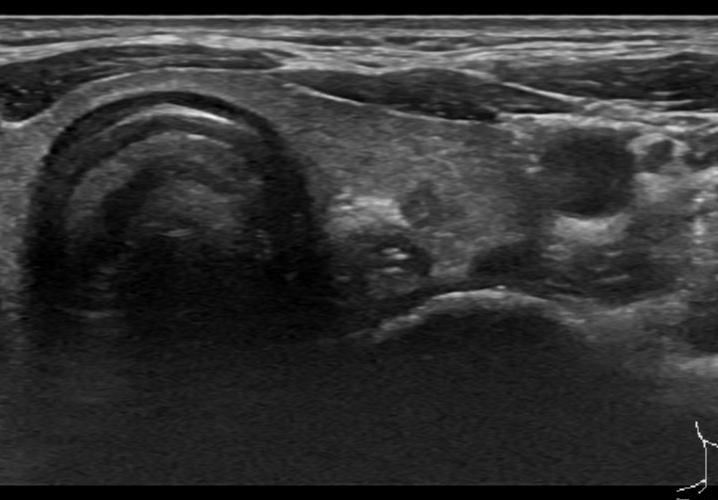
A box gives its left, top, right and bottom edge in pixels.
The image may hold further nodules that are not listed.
Still image from a thyroid ultrasound examination.
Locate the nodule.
[386, 170, 448, 234]
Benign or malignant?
Benign.